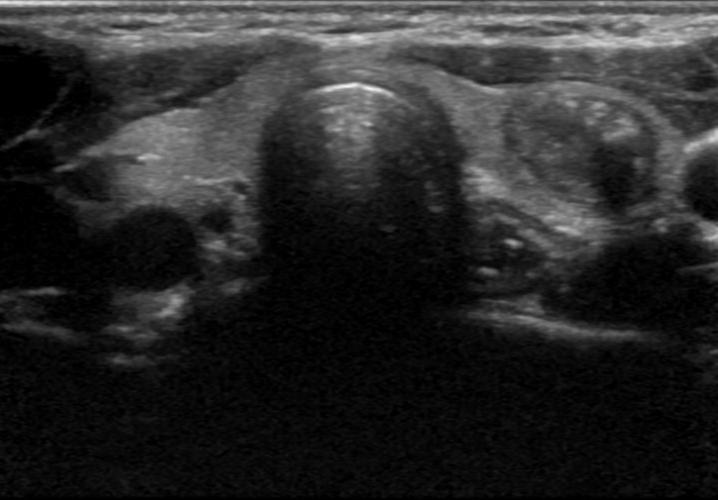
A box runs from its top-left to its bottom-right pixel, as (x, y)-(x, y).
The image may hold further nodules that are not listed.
This is a B-mode ultrasound image of the thyroid gland.
Benign nodule (biopsy-confirmed): (492, 85)-(671, 222).